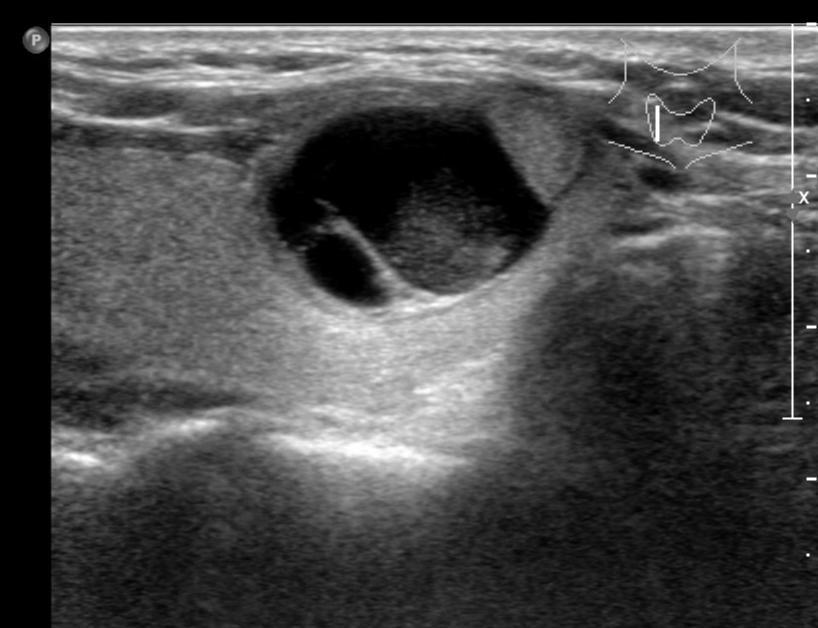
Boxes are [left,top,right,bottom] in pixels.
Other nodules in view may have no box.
Still image from a thyroid ultrasound examination.
A benign thyroid nodule, confirmed by biopsy, at [250,86,598,326]. It spans about two fifths of the image width.